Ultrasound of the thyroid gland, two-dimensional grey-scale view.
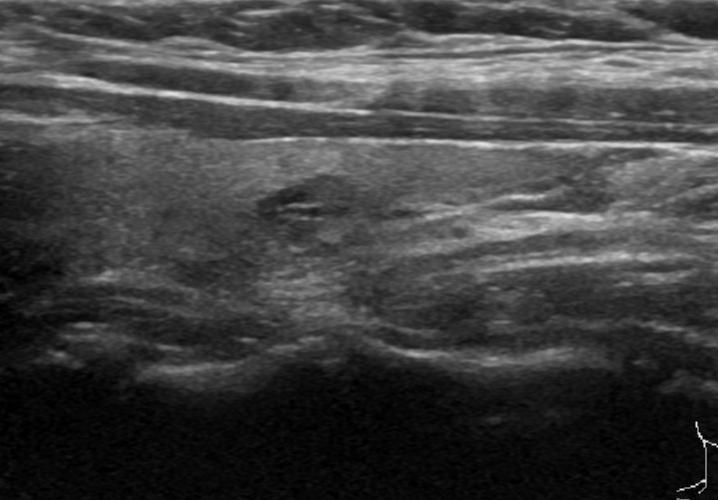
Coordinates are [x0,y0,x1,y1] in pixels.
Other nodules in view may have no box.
{"nodules": [{"box": [247,168,376,251]}], "biopsy": "benign"}